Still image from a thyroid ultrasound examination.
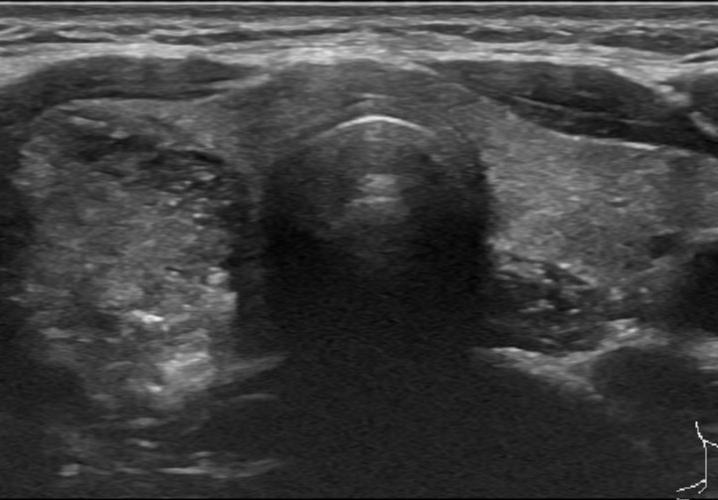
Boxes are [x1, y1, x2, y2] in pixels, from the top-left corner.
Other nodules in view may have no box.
{"nodules": [{"box": [12, 94, 248, 420]}], "biopsy": "malignant"}